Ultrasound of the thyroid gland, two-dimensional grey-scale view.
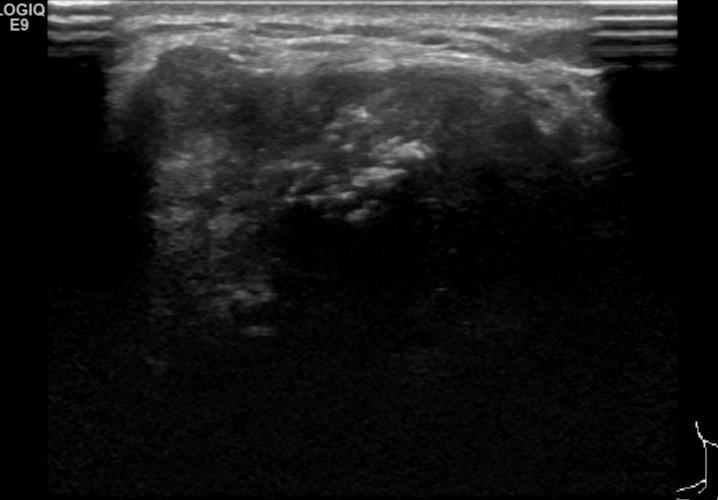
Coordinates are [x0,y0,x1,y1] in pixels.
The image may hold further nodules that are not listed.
nodule box: [107,35,603,351]
biopsy: malignant